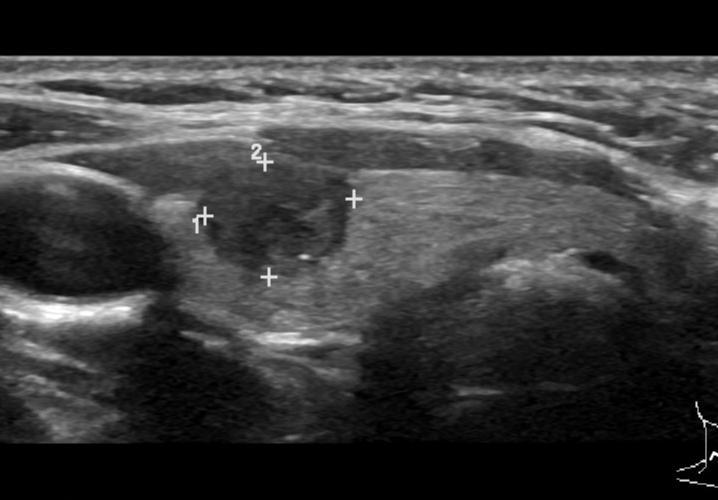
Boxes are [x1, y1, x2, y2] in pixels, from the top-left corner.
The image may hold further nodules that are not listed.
Neck ultrasound showing the thyroid, grey scale.
Malignant nodule (biopsy-confirmed): [194, 157, 360, 284]. Its width is about a quarter of the image's.